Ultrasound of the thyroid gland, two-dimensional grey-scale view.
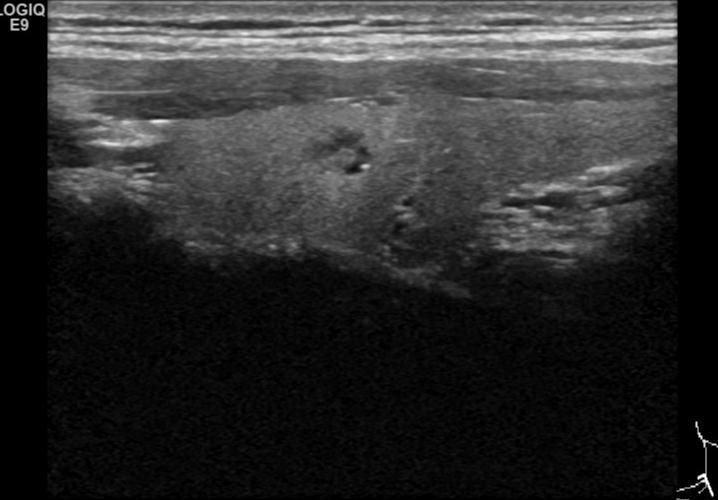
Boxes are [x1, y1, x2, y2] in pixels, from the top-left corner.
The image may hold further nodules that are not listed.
Thyroid nodule at [310, 126, 374, 177]. Its width is under a tenth of the image's. Benign on biopsy.